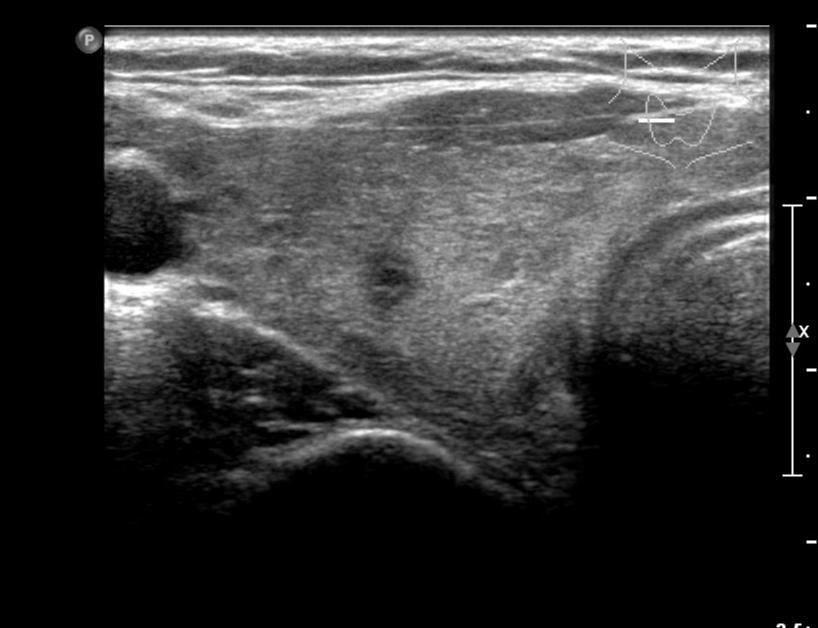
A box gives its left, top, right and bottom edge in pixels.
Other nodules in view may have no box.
Grey-scale thyroid ultrasound image.
{"nodules": [{"box": [355, 247, 424, 317]}], "biopsy": "malignant"}